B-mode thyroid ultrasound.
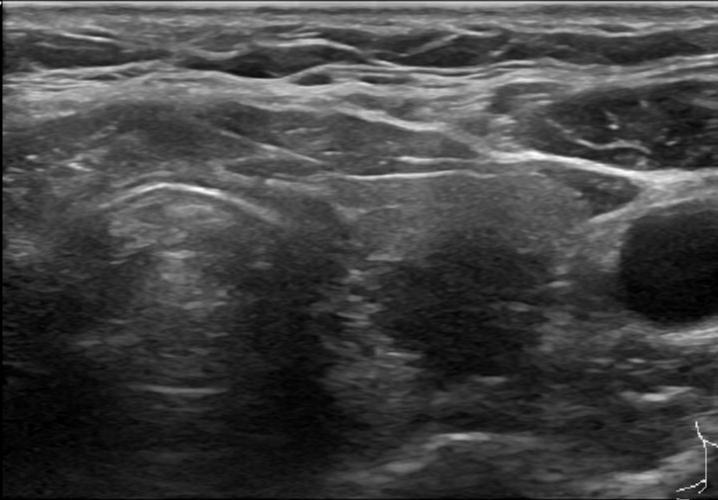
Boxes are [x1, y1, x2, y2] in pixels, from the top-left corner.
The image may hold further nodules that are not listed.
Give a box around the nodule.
The nodule is at [370, 226, 565, 391].
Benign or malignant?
It was malignant on biopsy.